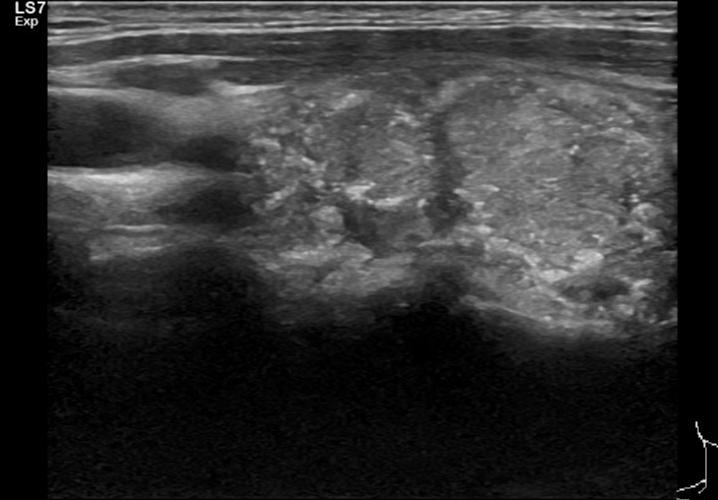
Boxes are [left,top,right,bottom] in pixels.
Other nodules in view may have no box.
B-mode thyroid ultrasound.
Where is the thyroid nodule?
[308,79,663,292]
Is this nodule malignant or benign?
Biopsy showed a malignant nodule.